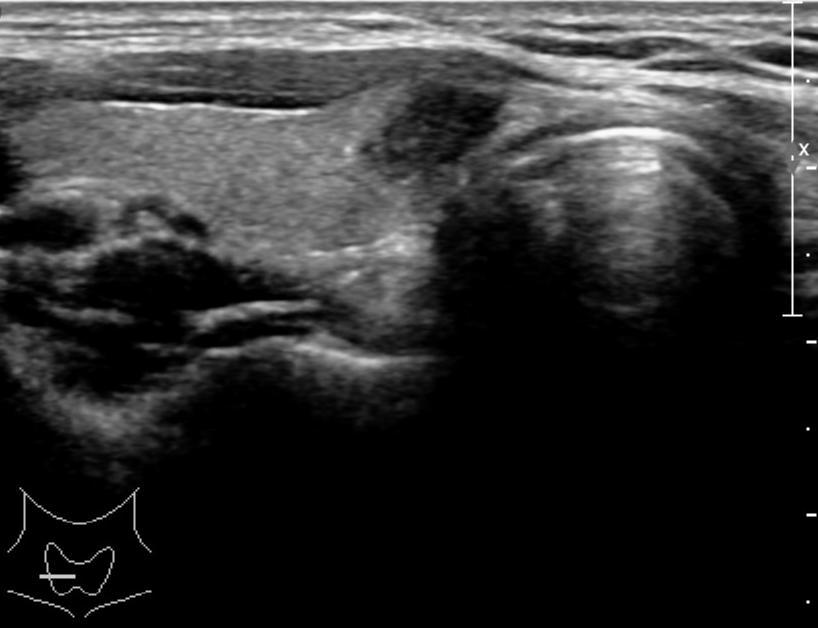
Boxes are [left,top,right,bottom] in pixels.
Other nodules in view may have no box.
Neck ultrasound showing the thyroid, grey scale.
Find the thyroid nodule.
[365,69,520,186]
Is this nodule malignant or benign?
Malignant.